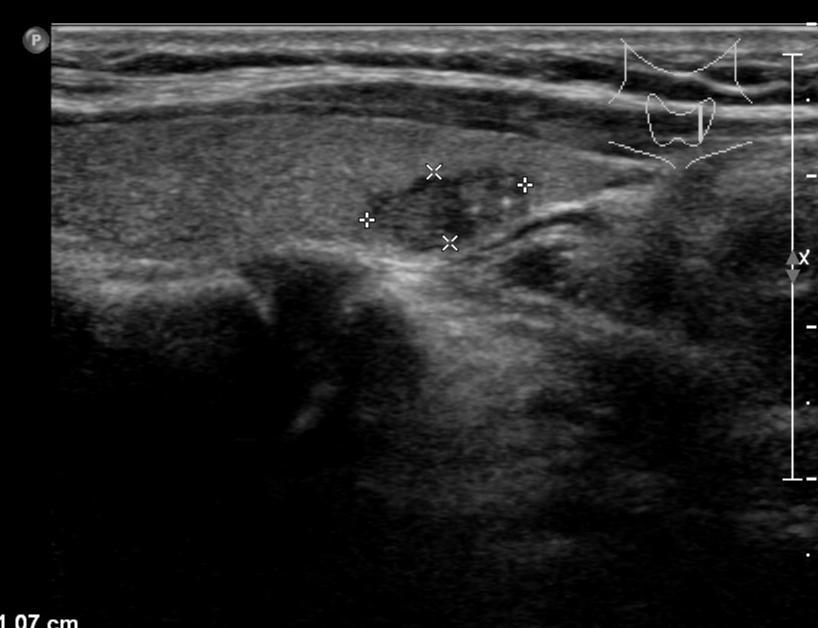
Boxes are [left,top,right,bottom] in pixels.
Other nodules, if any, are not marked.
Neck ultrasound showing the thyroid, grey scale.
The nodule is at [370,164,520,250]. The biopsy-confirmed diagnosis is malignant.